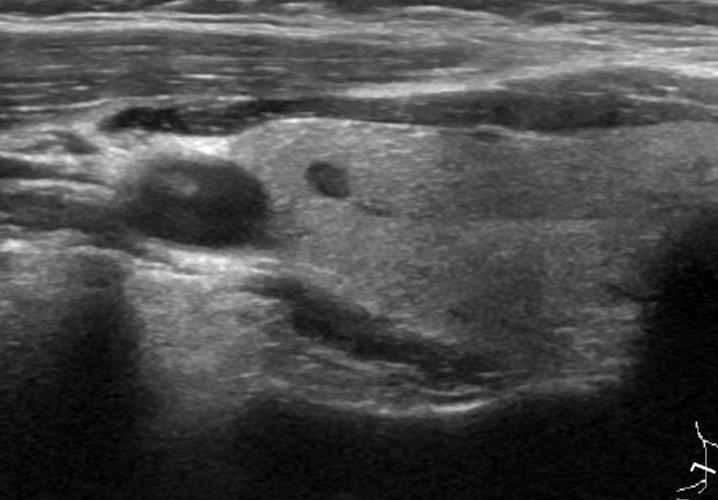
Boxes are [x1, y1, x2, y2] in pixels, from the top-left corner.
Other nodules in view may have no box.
Neck ultrasound showing the thyroid, grey scale.
{"nodules": [{"box": [299, 149, 357, 209]}], "biopsy": "benign"}